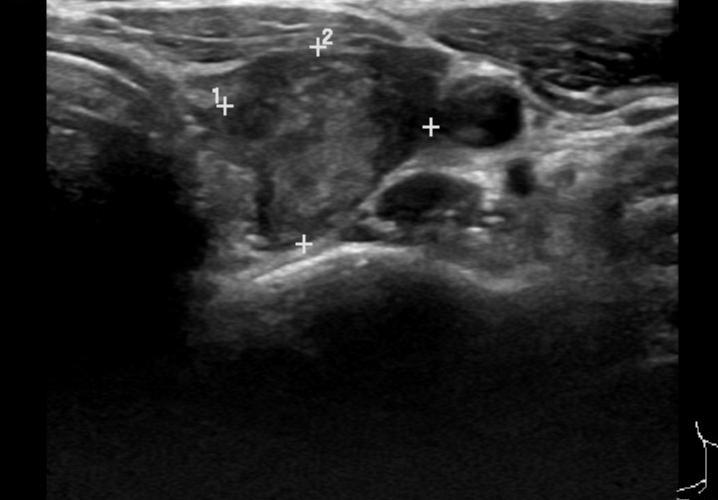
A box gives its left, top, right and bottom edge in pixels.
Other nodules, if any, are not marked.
This is a B-mode ultrasound image of the thyroid gland.
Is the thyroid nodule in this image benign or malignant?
Malignant.
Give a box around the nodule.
[220, 58, 434, 252]